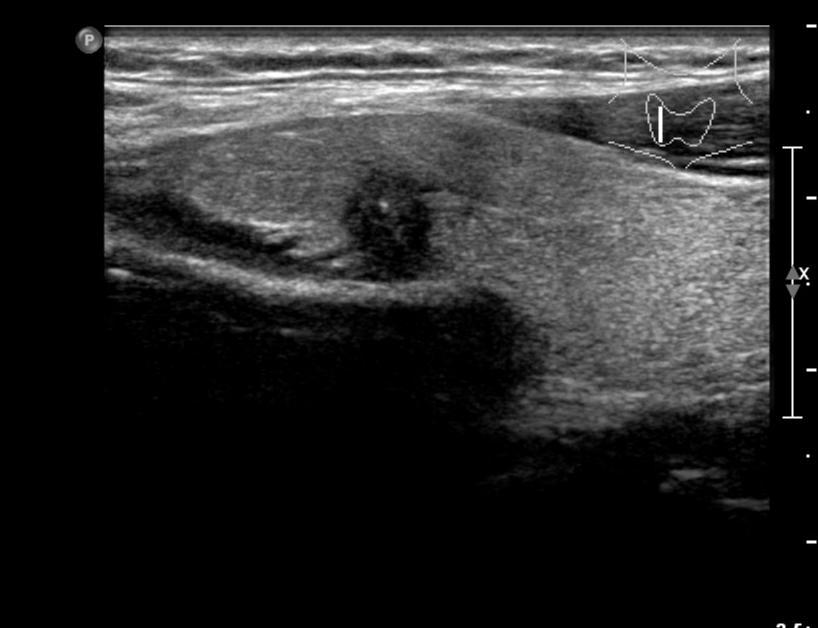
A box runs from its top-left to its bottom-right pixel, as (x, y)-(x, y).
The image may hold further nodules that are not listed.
Neck ultrasound showing the thyroid, grey scale.
A malignant thyroid nodule, confirmed by biopsy, at (334, 158)-(451, 280).